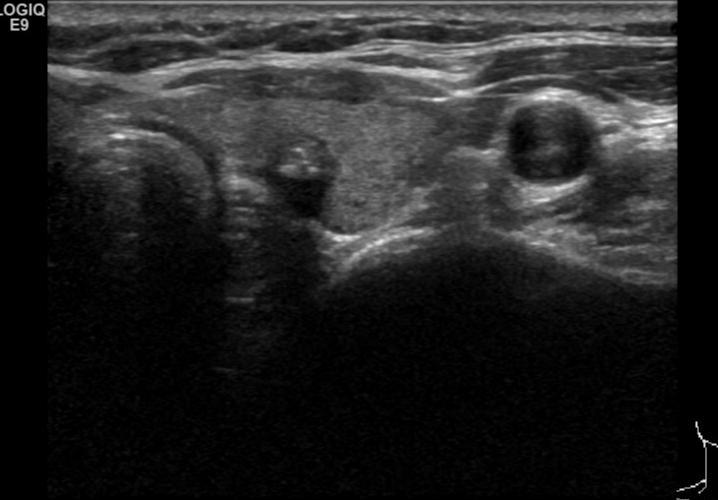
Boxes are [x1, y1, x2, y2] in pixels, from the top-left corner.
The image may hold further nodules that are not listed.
B-mode thyroid ultrasound.
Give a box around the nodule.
[256, 129, 339, 206]
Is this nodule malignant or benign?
Malignant.